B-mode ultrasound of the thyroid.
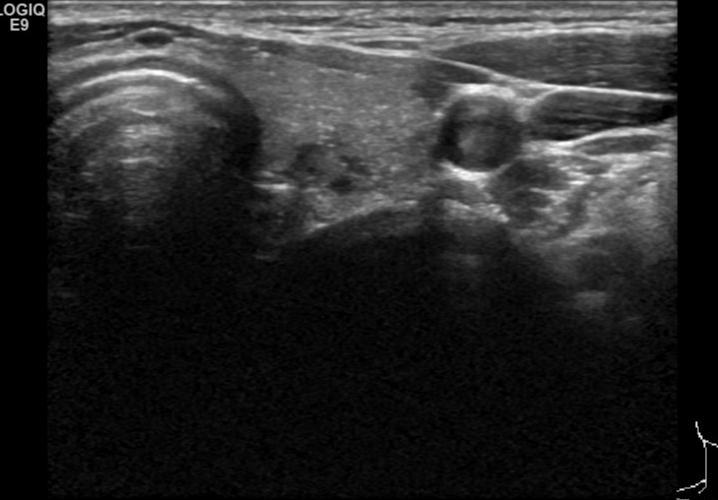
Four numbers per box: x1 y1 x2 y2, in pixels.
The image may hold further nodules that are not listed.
Biopsy-proven malignant nodule at (276 122 387 224). Its width is about a sixth of the image's.